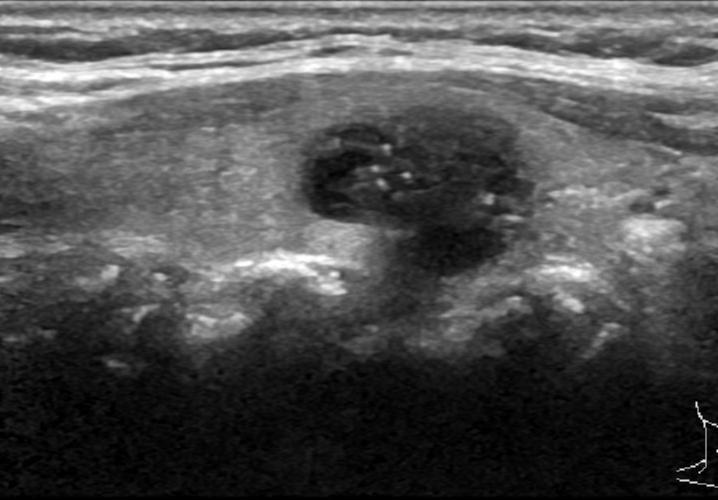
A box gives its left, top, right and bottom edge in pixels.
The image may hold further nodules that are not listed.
This is a B-mode ultrasound image of the thyroid gland.
The nodule is at [291, 94, 550, 271]. Biopsy showed it to be malignant.